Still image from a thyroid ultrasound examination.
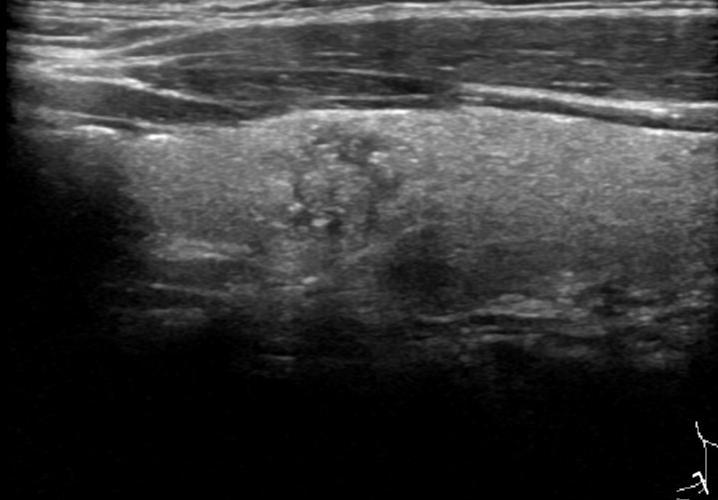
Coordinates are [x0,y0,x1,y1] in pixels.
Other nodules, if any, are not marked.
{"nodules": [{"box": [264,121,417,258]}], "biopsy": "malignant"}